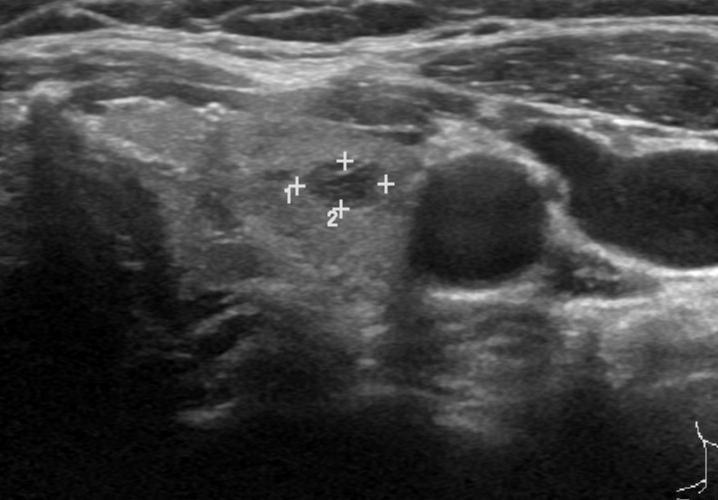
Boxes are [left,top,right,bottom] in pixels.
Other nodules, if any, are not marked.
Ultrasound of the thyroid gland, two-dimensional grey-scale view.
Biopsy-proven benign nodule at [300,156,384,208].